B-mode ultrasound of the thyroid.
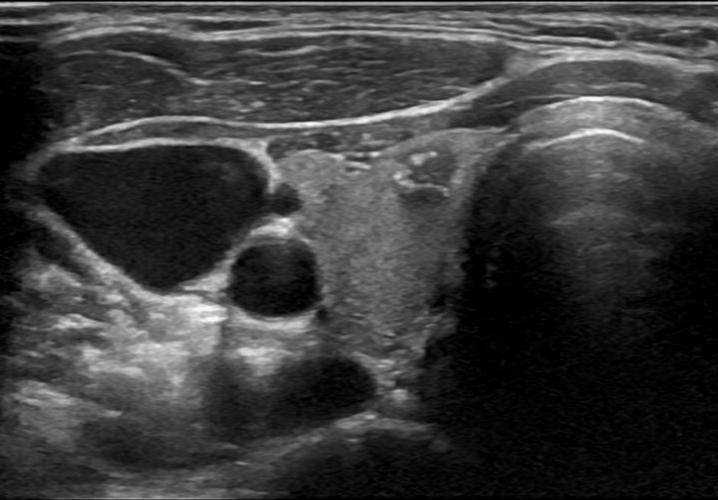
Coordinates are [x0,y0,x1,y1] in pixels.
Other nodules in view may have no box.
At [386,139,462,210] there is a thyroid nodule that proved malignant on biopsy. It spans about a tenth of the image width.